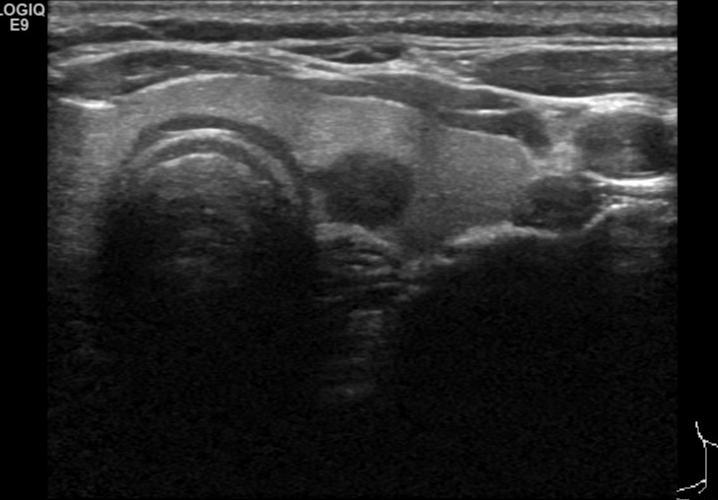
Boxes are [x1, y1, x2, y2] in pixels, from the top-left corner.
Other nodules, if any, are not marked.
B-mode ultrasound of the thyroid.
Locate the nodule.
The nodule is at [306, 140, 423, 237].
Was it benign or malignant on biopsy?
Malignant on biopsy.